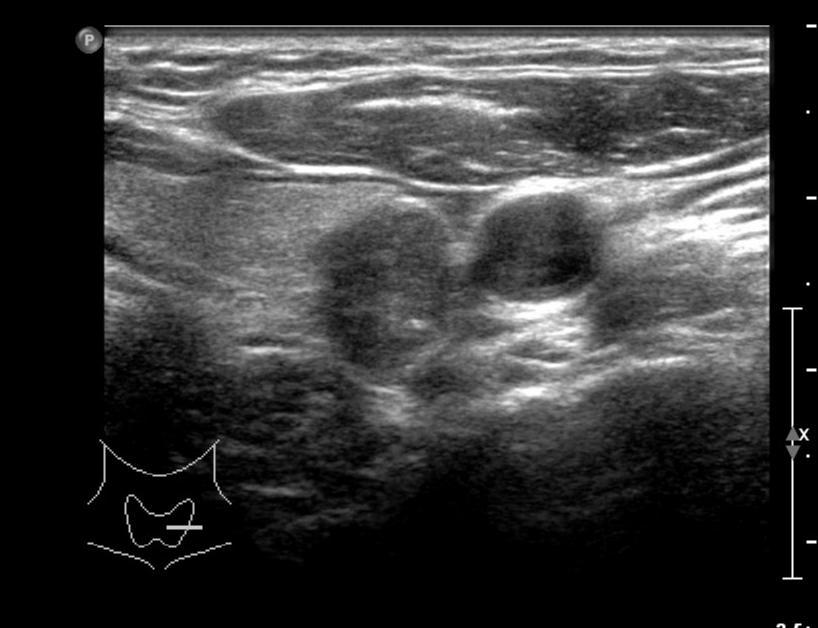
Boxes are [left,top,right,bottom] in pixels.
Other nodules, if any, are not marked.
Thyroid sonogram, B-mode.
FINDINGS
There is a thyroid nodule at [307,189,467,390].
BIOPSY
Malignant nodule.